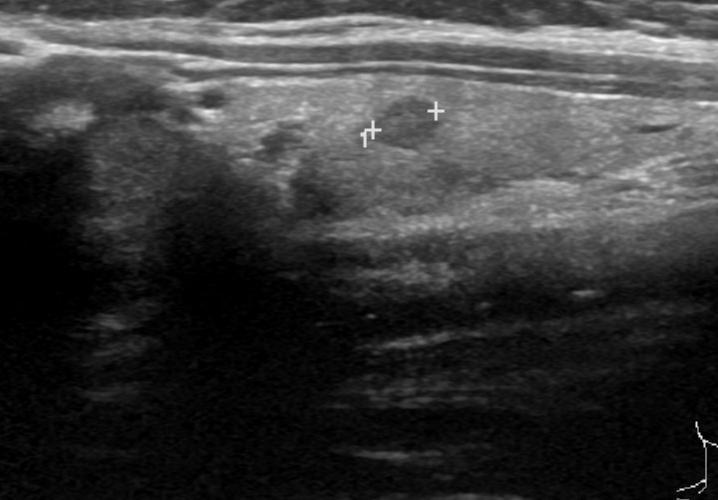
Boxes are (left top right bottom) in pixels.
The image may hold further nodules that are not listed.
Neck ultrasound showing the thyroid, grey scale.
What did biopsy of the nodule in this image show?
Malignant on biopsy.
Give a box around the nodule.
At (373 91 434 154).